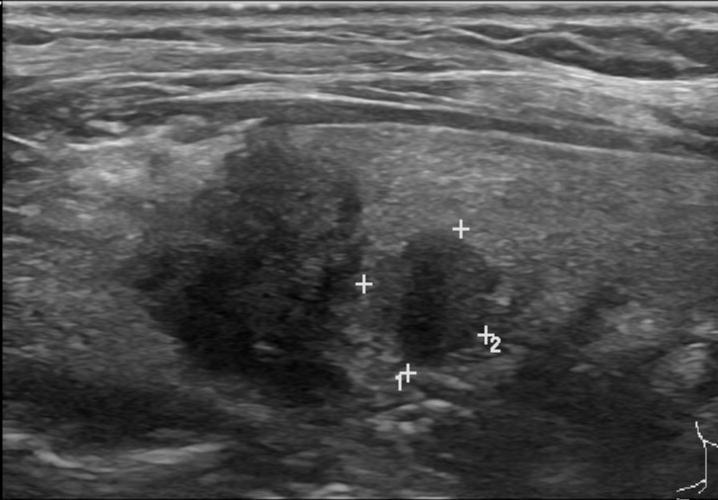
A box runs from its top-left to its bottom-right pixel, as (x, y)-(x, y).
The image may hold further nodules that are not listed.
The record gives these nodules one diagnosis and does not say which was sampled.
Neck ultrasound showing the thyroid, grey scale.
There are two marked nodules: (133, 122)-(361, 425); (354, 222)-(522, 377) (left to right). One diagnosis is recorded for this image: malignant.